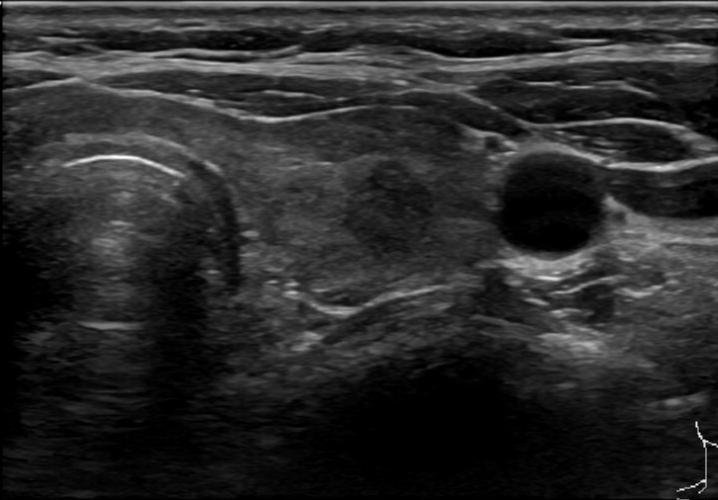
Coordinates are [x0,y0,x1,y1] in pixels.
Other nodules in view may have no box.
B-mode thyroid ultrasound.
biopsy: malignant
nodule box: [342,143,446,265]